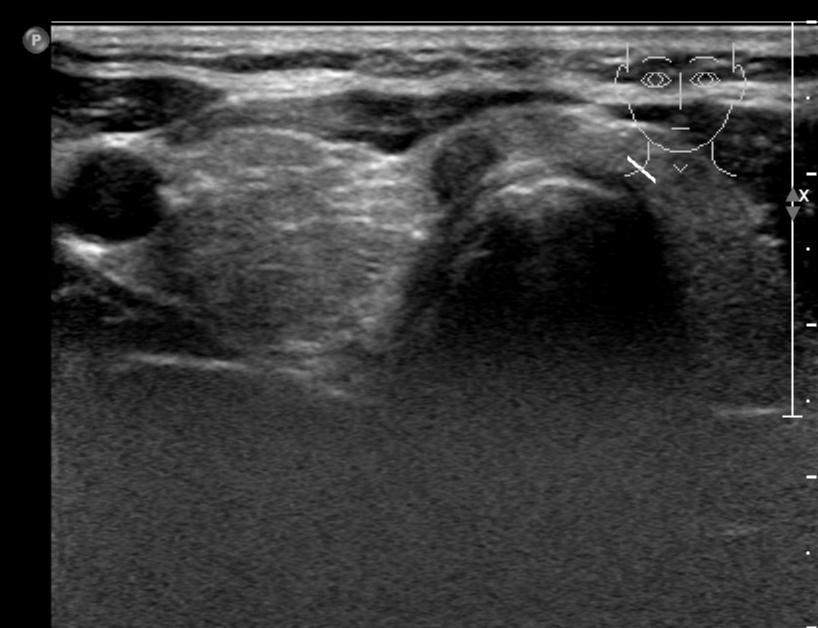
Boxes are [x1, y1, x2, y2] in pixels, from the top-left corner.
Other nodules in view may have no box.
Ultrasound of the thyroid gland, two-dimensional grey-scale view.
There is a thyroid nodule at [421, 127, 500, 201]. Biopsy showed it to be malignant.